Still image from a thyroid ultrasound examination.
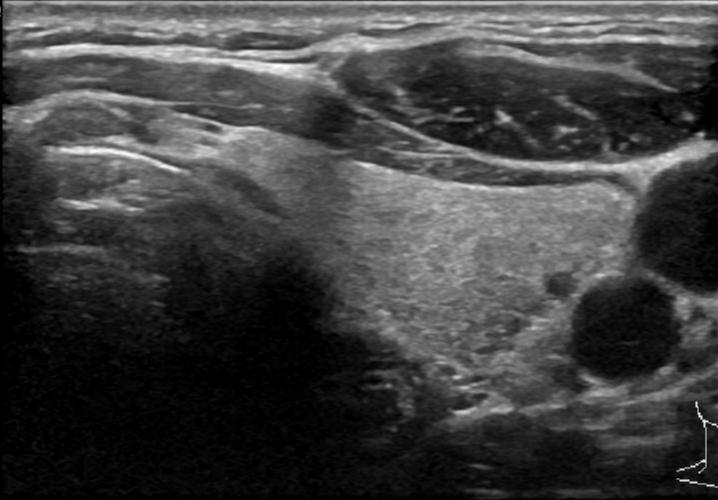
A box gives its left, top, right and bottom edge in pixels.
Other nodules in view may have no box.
Findings: A nodule lies at [539, 267, 581, 307].
Pathology: Benign nodule.